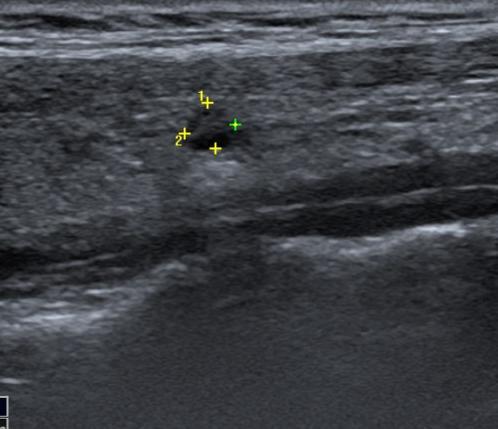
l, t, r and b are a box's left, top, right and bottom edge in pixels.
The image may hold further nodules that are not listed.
Thyroid sonogram, B-mode.
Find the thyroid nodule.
(l=184, t=103, r=225, b=147)
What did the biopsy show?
Benign on biopsy.